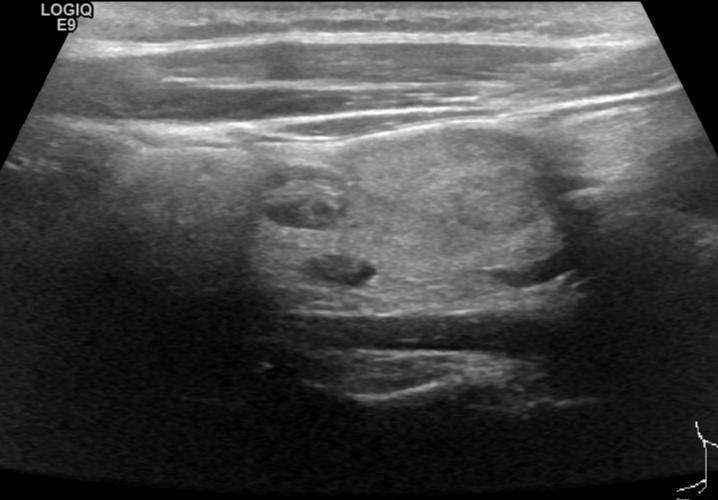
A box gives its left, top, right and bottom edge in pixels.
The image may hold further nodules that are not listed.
Grey-scale thyroid ultrasound image.
Benign nodule (biopsy-confirmed): [224, 126, 587, 333].